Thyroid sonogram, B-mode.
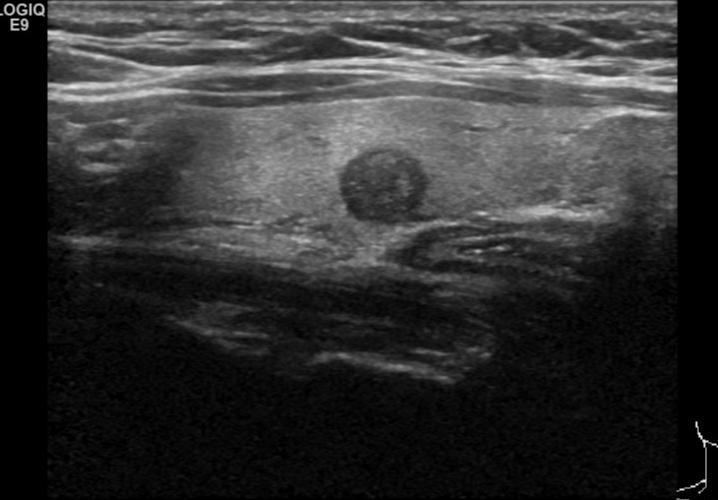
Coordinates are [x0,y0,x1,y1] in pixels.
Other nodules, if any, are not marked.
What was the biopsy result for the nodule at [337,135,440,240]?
It was malignant on biopsy.